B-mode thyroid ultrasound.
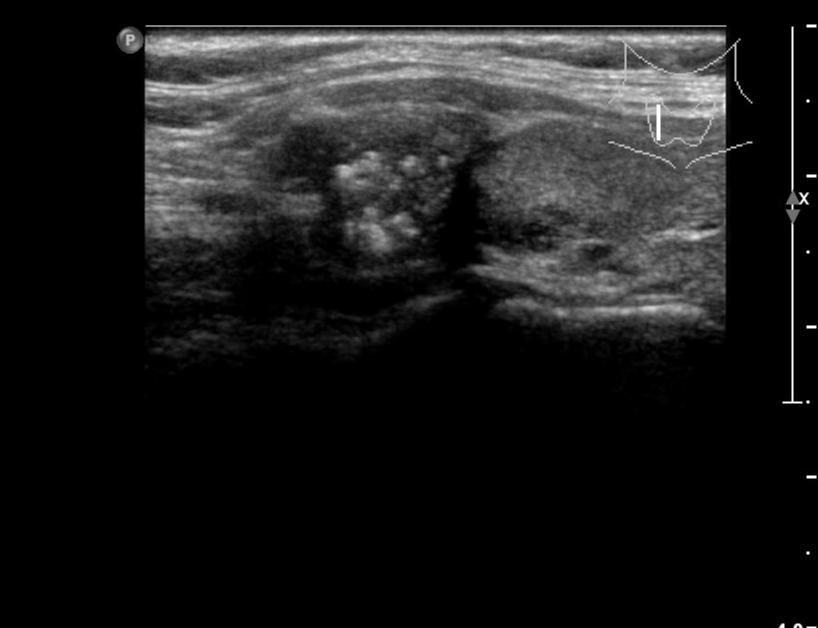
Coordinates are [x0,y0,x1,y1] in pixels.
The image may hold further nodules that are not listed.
Thyroid nodule at [317,105,485,269]. The biopsy-confirmed diagnosis is malignant.